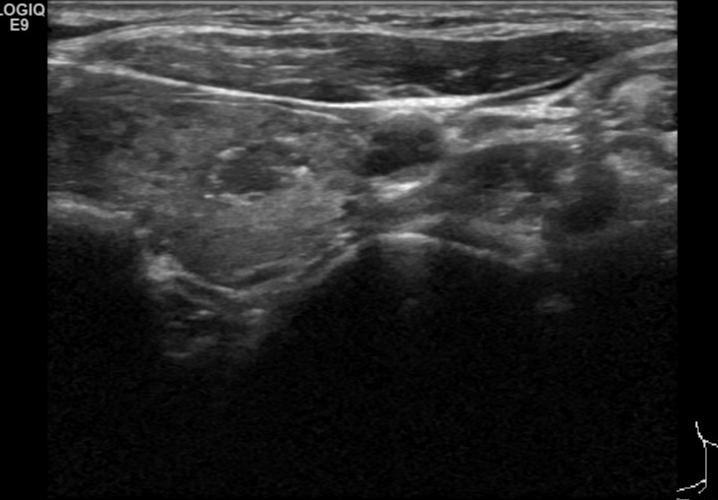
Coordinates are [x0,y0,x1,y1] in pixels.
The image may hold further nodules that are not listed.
Still image from a thyroid ultrasound examination.
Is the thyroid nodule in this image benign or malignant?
Biopsy showed a malignant nodule.
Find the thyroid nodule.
The nodule is at [189,133,319,215].